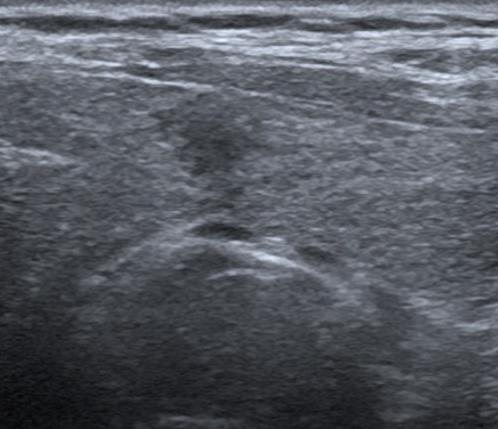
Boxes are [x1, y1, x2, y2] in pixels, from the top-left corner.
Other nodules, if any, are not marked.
Grey-scale thyroid ultrasound image.
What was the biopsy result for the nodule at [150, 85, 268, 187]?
It was malignant on biopsy.